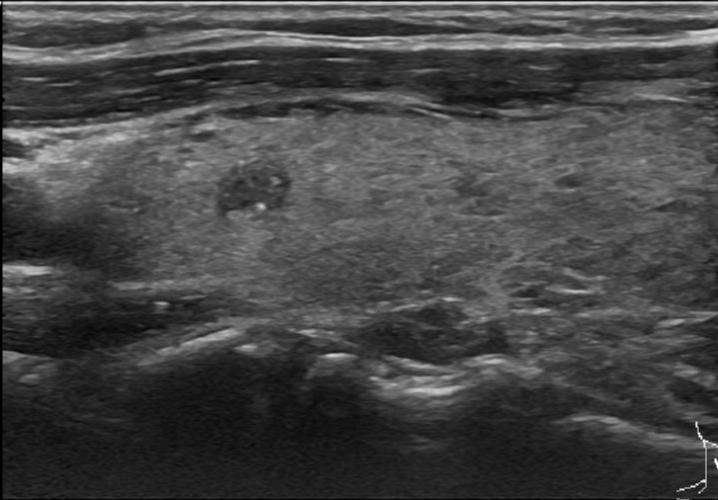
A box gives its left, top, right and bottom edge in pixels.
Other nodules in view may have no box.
Still image from a thyroid ultrasound examination.
Ultrasound: The nodule is at [210, 149, 296, 228]. It spans about an eighth of the image width.
Biopsy: Malignant nodule.